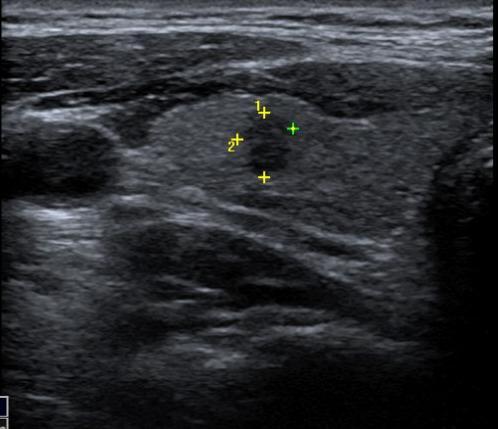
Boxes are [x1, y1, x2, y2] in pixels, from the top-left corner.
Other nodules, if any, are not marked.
This is a B-mode ultrasound image of the thyroid gland.
Location: [238, 108, 290, 173]
Pathology: malignant